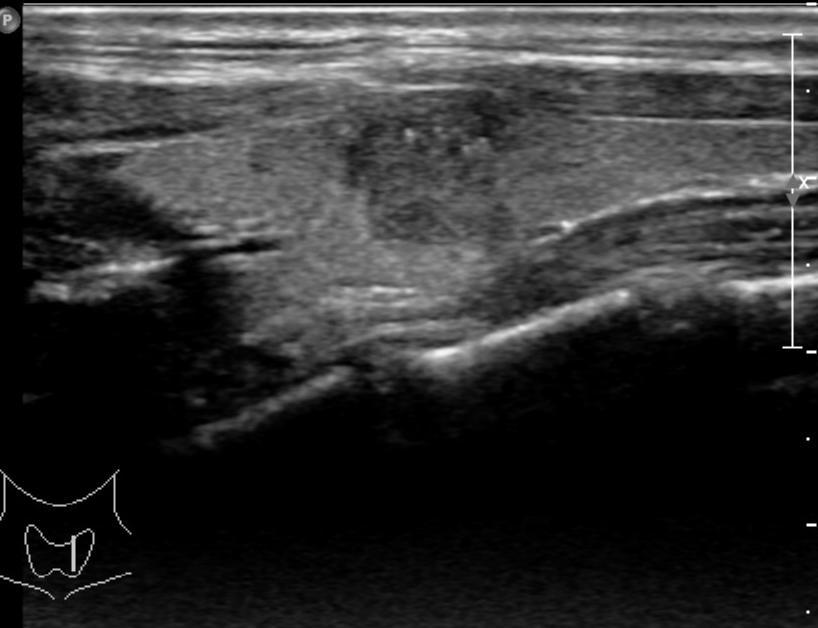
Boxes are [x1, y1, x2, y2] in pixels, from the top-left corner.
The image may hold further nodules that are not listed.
Neck ultrasound showing the thyroid, grey scale.
The nodule is at [343, 92, 528, 257]. The biopsy-confirmed diagnosis is malignant.